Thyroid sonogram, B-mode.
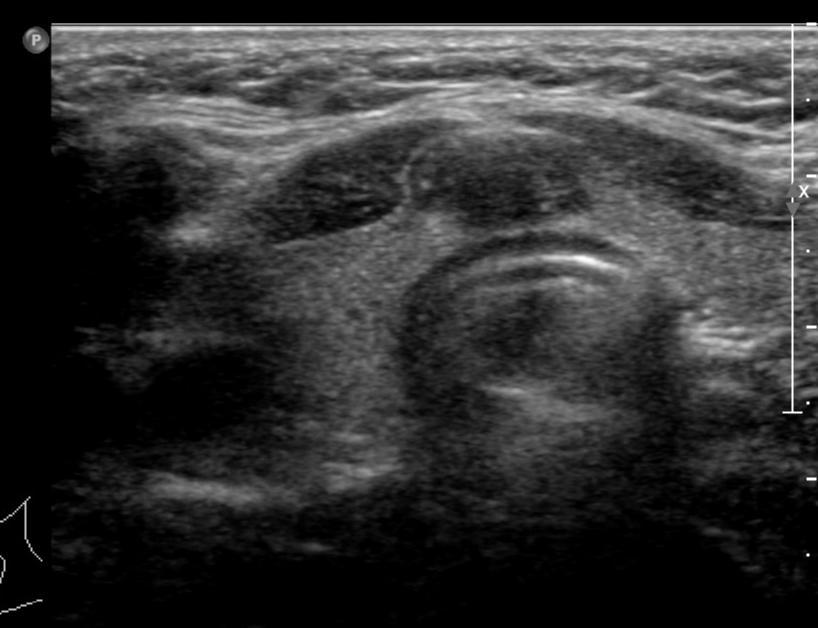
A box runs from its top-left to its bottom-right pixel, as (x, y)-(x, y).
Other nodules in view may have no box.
Ultrasound: Thyroid nodule at (401, 117)-(591, 241). It spans about a quarter of the image width.
Biopsy: Malignant nodule.